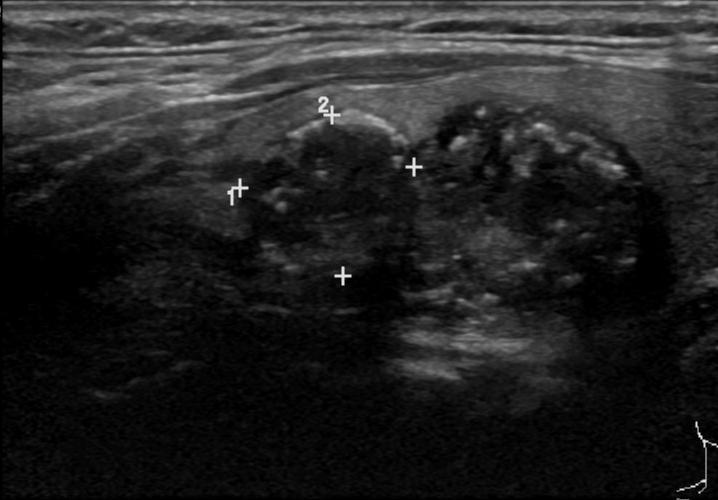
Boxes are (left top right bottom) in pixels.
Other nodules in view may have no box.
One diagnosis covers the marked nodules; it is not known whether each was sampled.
Thyroid sonogram, B-mode.
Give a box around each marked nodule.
(251 113 409 276); (426 82 674 303) (left to right).
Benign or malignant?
The diagnosis recorded for this image is malignant.